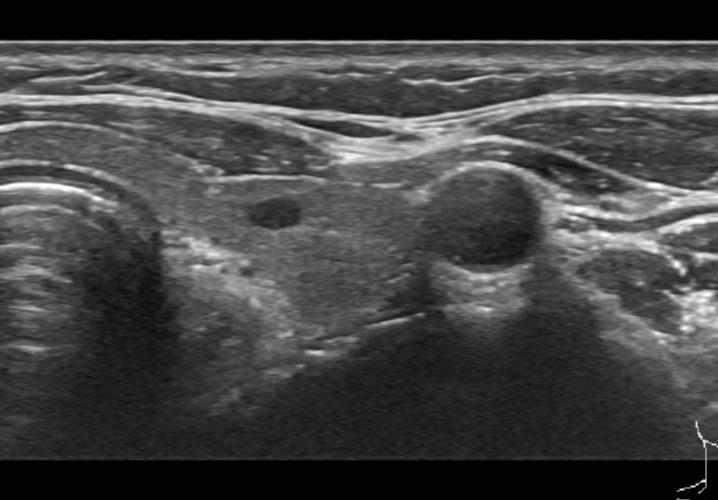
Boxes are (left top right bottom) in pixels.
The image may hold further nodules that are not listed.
Ultrasound of the thyroid gland, two-dimensional grey-scale view.
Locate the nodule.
At (246 190 308 241).
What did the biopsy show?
Benign.